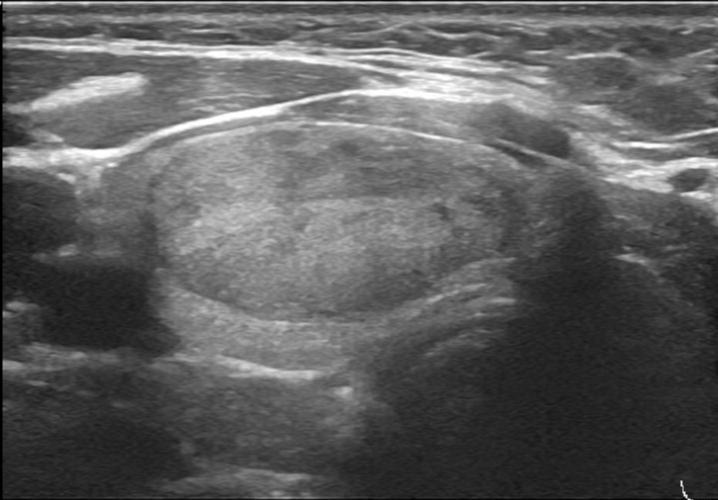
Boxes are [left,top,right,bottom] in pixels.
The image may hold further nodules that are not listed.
Still image from a thyroid ultrasound examination.
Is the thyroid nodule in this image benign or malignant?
Benign on biopsy.
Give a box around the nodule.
[138,118,533,332]